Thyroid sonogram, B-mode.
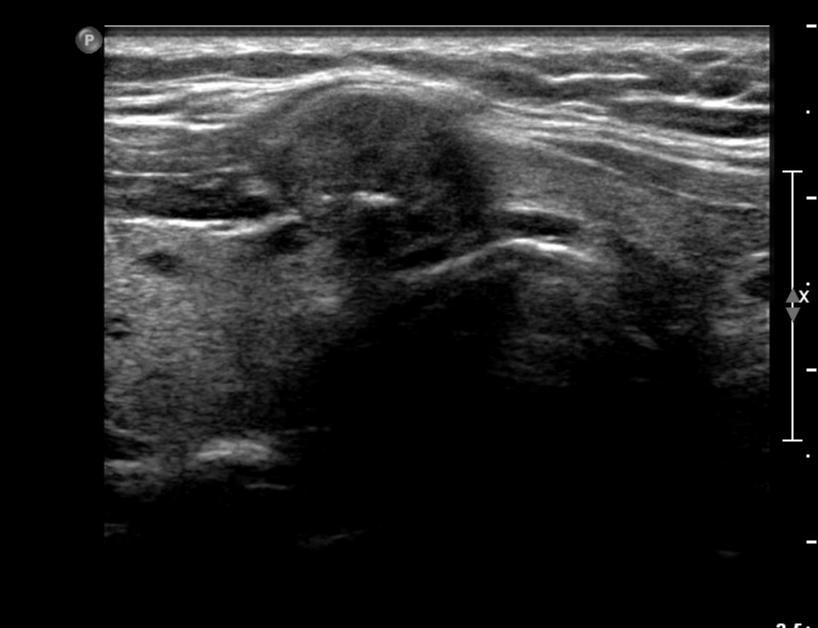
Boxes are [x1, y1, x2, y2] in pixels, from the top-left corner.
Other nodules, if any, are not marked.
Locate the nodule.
[259, 79, 509, 268]
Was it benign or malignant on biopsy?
Malignant on biopsy.